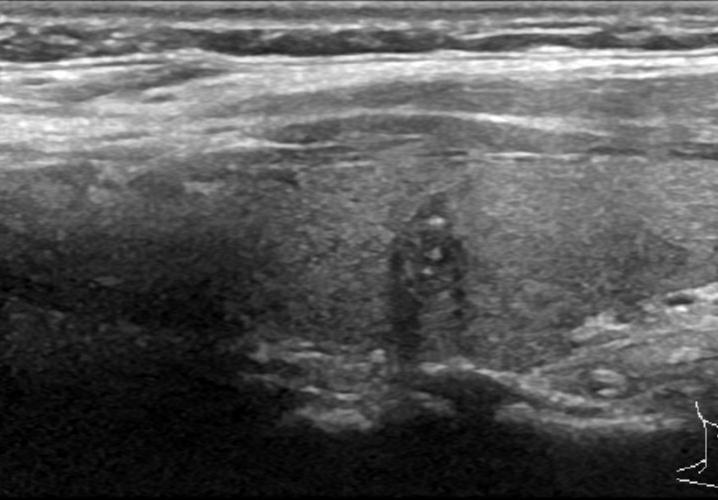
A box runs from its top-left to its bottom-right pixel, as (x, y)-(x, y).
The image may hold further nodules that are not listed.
B-mode thyroid ultrasound.
A malignant thyroid nodule, confirmed by biopsy, at (378, 194)-(482, 311).